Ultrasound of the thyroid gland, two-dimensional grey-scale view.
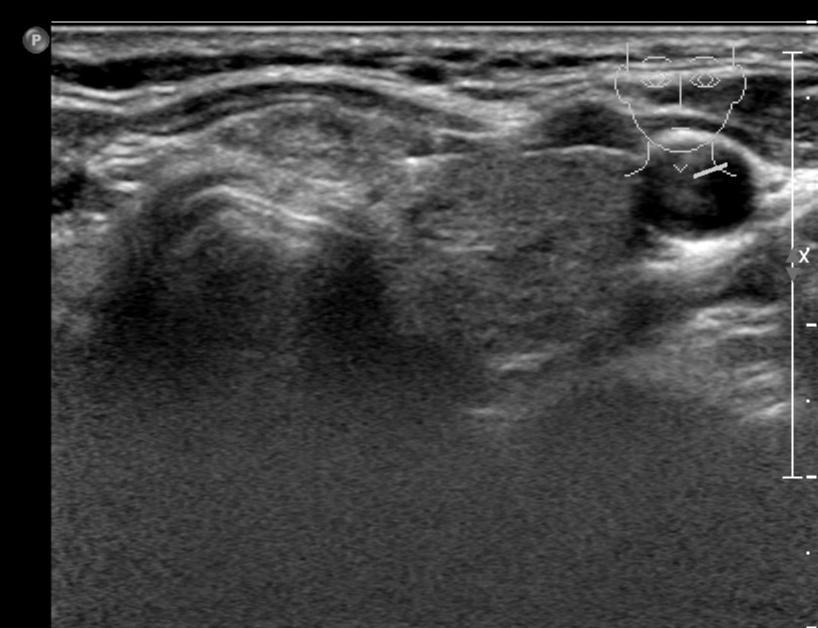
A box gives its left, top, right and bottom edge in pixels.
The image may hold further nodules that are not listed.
FINDINGS
Thyroid nodule at [212, 98, 364, 177]. It spans about a fifth of the image width.
BIOPSY
Benign.